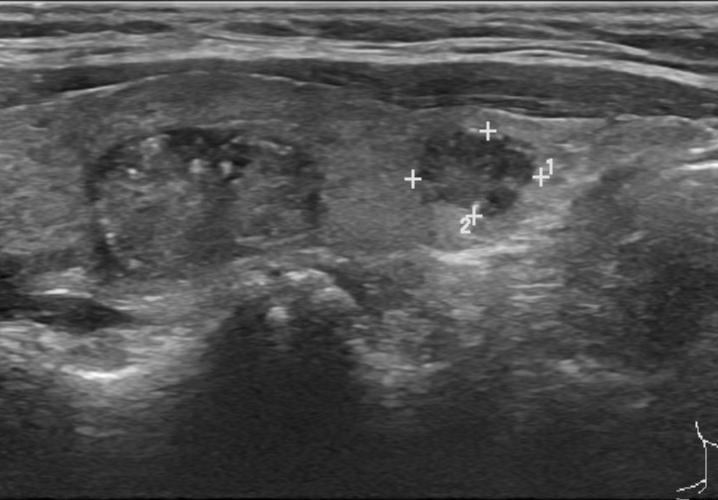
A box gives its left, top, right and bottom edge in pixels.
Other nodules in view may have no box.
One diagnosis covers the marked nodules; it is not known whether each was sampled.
Grey-scale thyroid ultrasound image.
Nodule 1: [76, 114, 353, 278]
Nodule 2: [409, 129, 541, 216]
Recorded diagnosis: malignant (for the image as a whole)